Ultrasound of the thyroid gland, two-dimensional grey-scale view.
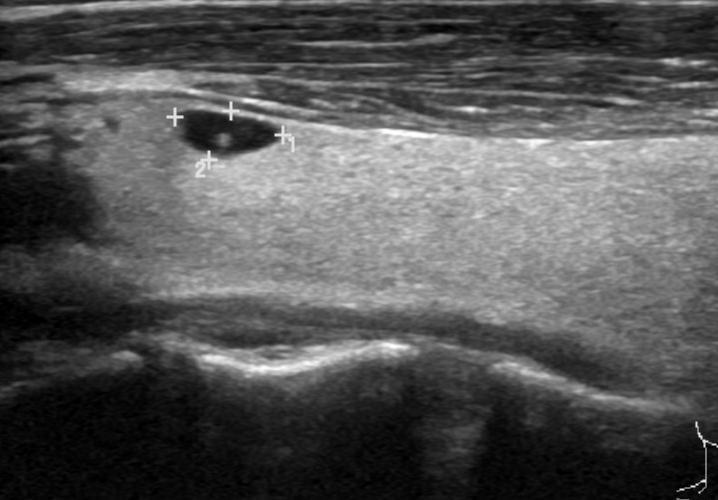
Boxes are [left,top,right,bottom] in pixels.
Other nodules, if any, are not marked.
Findings: The nodule is at [177,105,277,159].
Pathology: Benign nodule.